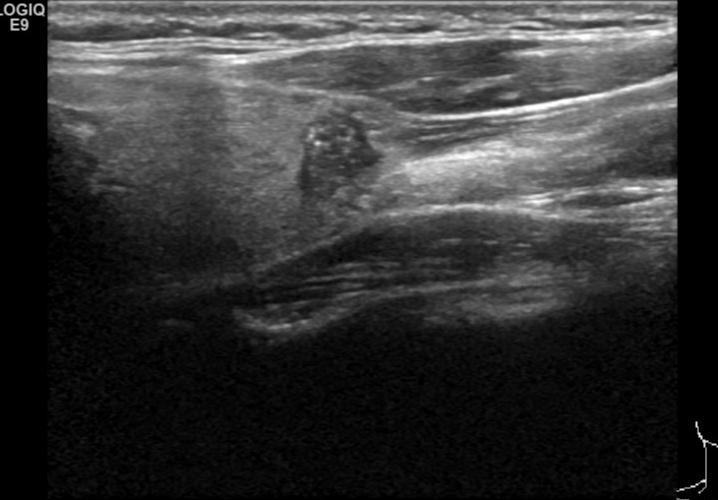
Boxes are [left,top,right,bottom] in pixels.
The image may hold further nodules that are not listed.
B-mode ultrasound of the thyroid.
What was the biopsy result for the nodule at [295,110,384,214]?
Malignant on biopsy.